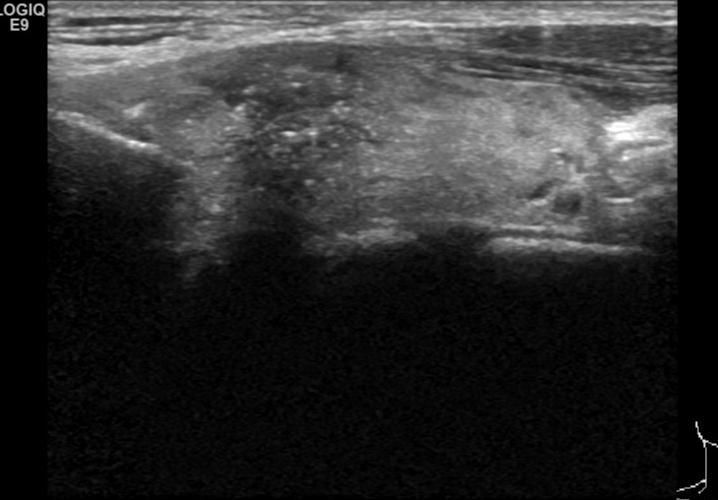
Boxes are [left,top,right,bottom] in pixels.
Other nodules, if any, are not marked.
B-mode ultrasound of the thyroid.
A nodule lies at [229,43,373,220]. It spans about a fifth of the image width. Biopsy confirmed a malignant nodule.